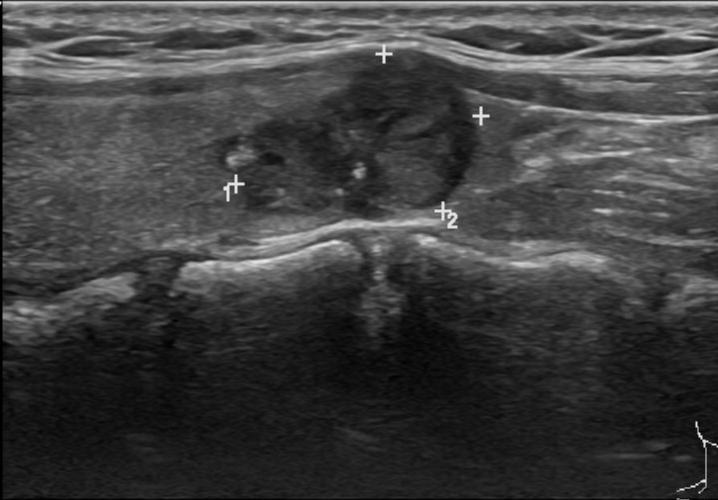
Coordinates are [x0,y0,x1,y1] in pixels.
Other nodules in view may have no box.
Still image from a thyroid ultrasound examination.
A malignant thyroid nodule, confirmed by biopsy, at [223,54,485,220].